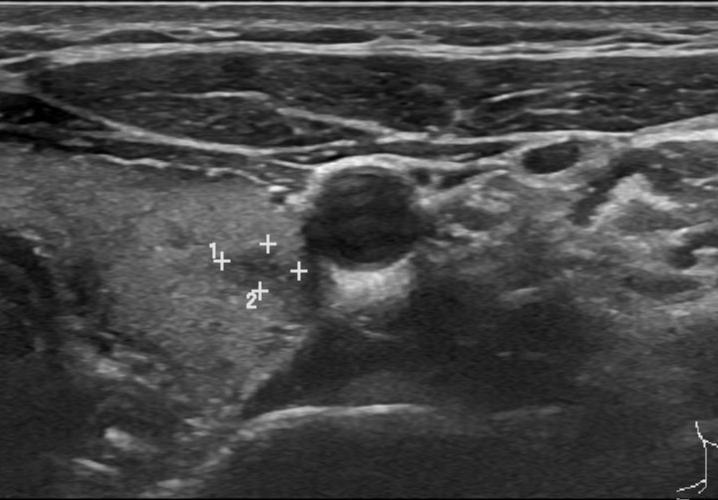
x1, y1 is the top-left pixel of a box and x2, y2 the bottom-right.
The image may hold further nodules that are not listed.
Neck ultrasound showing the thyroid, grey scale.
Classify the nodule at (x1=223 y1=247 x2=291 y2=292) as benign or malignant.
Benign.